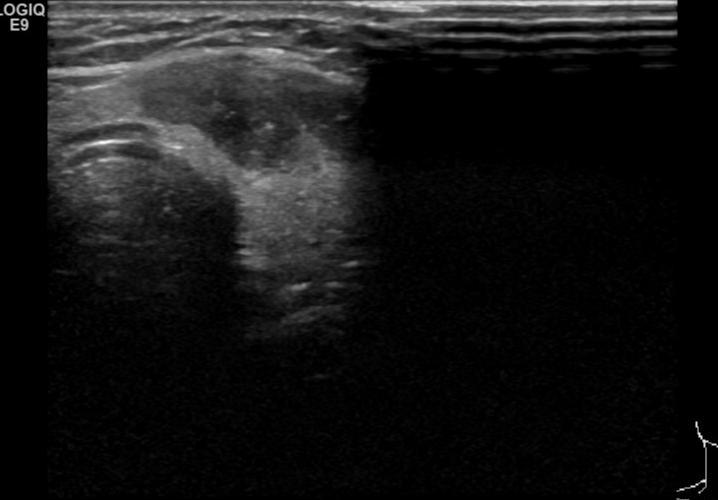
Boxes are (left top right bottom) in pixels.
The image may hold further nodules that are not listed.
Still image from a thyroid ultrasound examination.
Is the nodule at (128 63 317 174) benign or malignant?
Malignant.